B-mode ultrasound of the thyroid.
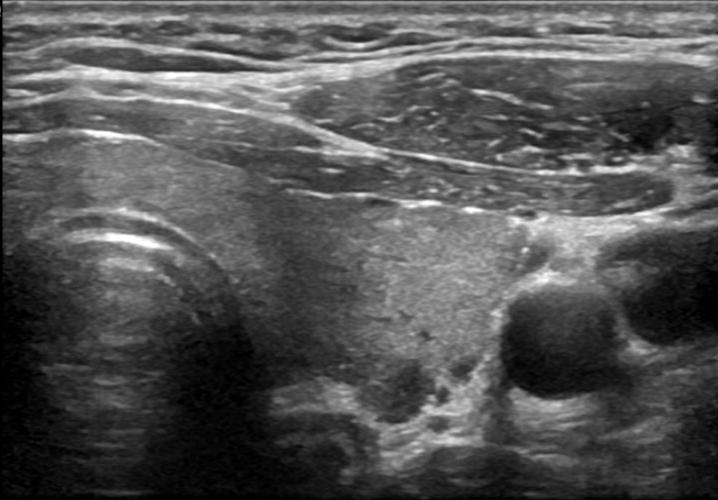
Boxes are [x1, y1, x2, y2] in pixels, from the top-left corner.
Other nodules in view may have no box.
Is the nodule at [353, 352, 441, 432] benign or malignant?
Malignant.